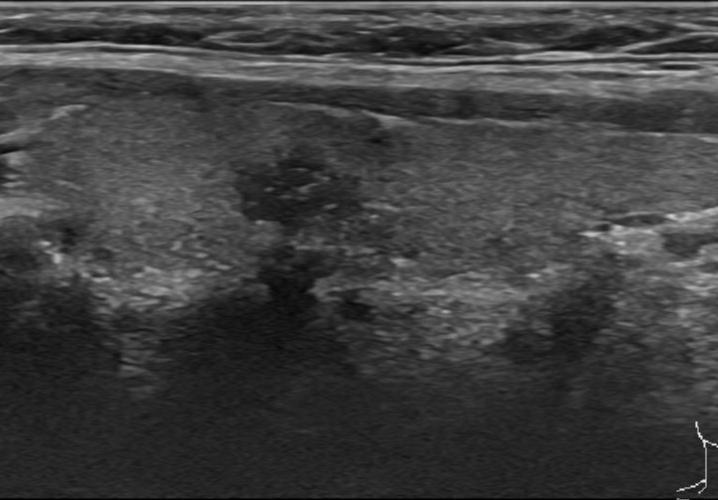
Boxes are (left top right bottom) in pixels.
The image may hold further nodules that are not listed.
This is a B-mode ultrasound image of the thyroid gland.
The nodule is at (231 140 362 240). It was malignant on biopsy.